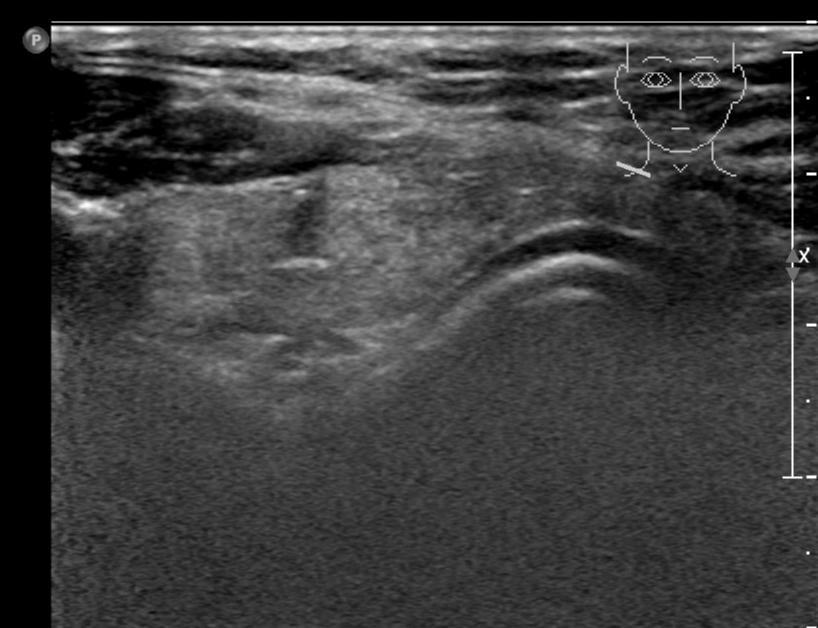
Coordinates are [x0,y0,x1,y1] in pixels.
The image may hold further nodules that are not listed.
B-mode ultrasound of the thyroid.
Finding: The nodule is at [269,173,345,268].
Outcome: Malignant nodule.